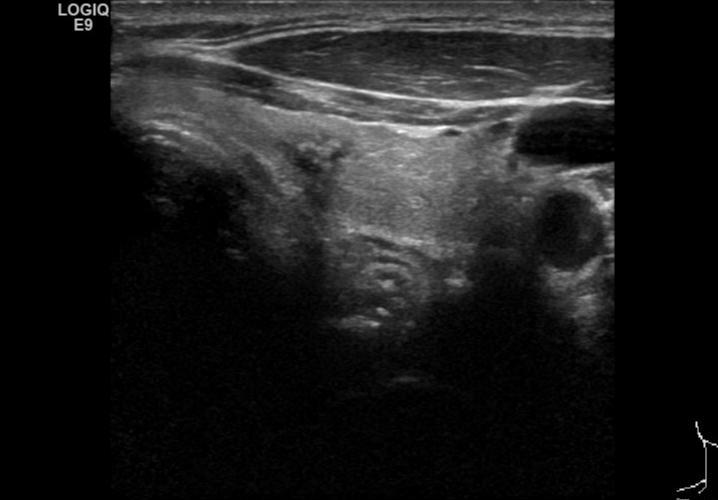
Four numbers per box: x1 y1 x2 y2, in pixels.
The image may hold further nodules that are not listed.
Still image from a thyroid ultrasound examination.
Finding: A nodule lies at (277 123 355 202).
Outcome: Malignant.